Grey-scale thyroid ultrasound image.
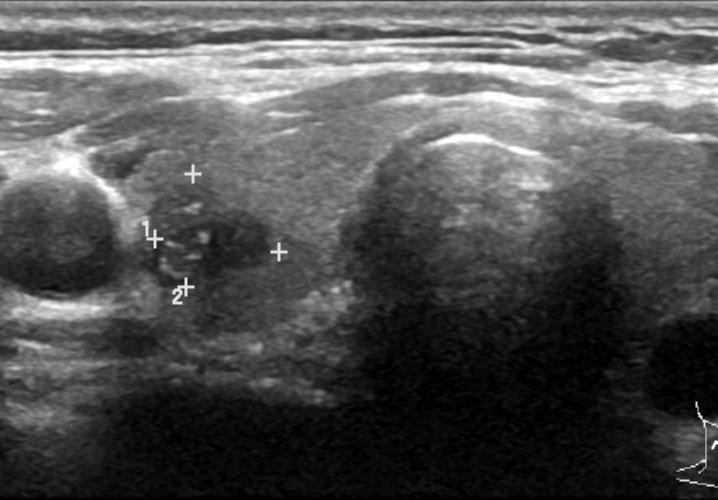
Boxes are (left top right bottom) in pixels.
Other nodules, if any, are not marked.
Ultrasound: The nodule is at (151 186 275 282).
Biopsy: Malignant nodule.